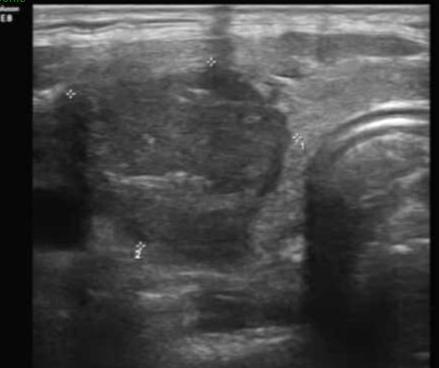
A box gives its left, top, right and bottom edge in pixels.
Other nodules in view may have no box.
Still image from a thyroid ultrasound examination.
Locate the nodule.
[64, 50, 297, 273]
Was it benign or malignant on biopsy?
Malignant on biopsy.